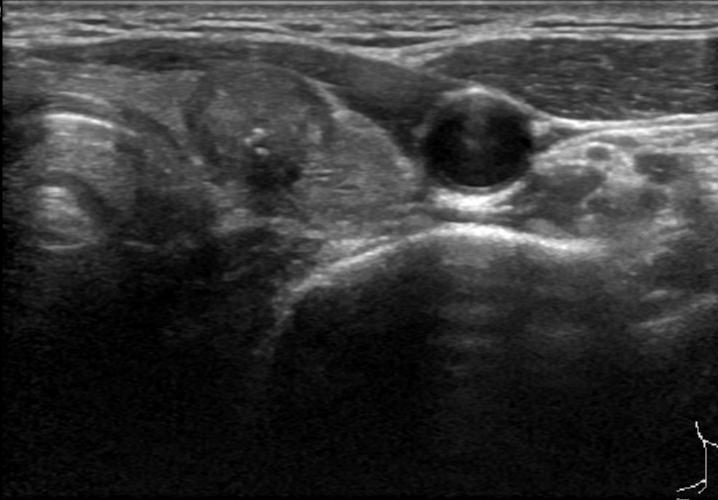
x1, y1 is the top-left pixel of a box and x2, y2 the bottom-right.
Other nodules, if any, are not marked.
Still image from a thyroid ultrasound examination.
A nodule lies at (x1=179 y1=53 x2=344 y2=210). Malignant on biopsy.